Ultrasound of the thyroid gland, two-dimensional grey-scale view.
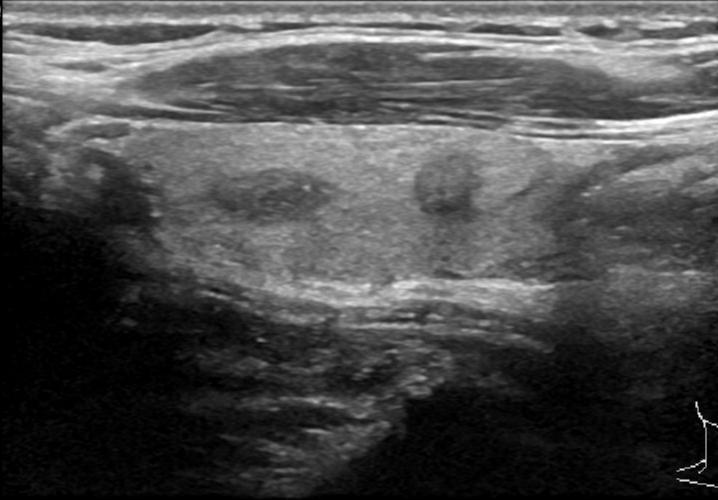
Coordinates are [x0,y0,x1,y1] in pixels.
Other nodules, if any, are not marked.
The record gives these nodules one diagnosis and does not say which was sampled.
{"nodules": [{"box": [212,156,344,219]}, {"box": [405,135,485,224]}], "recorded_diagnosis": "malignant"}